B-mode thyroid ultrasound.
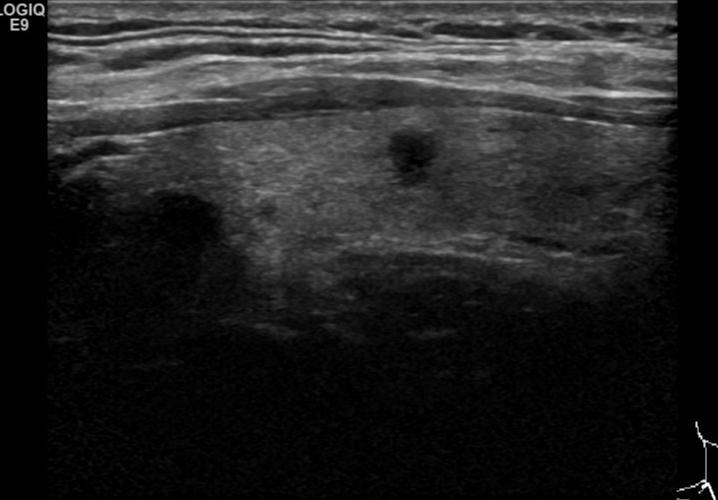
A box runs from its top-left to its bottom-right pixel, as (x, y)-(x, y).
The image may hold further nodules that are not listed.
Findings: Thyroid nodule at (380, 121)-(448, 200).
Pathology: Malignant.